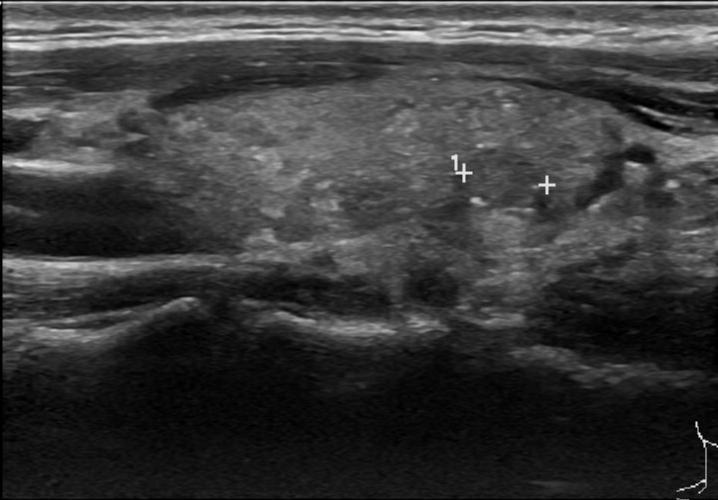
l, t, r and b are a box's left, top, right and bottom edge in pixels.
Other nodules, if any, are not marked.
This is a B-mode ultrasound image of the thyroid gland.
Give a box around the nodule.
At (l=461, t=142, r=542, b=210).
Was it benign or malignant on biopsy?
Malignant on biopsy.